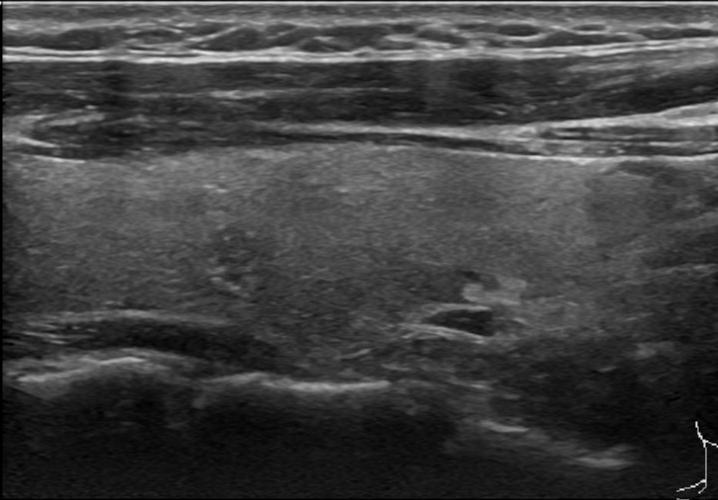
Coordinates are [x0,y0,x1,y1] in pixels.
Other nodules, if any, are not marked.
Ultrasound of the thyroid gland, two-dimensional grey-scale view.
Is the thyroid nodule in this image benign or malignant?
Benign.
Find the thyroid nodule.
At [192,215,260,302].